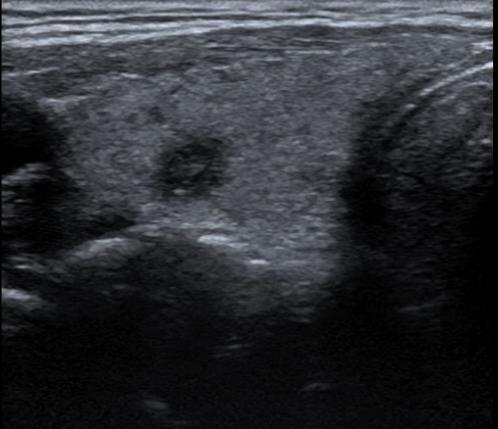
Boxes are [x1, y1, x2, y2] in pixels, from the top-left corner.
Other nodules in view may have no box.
B-mode thyroid ultrasound.
Thyroid nodule at [143, 130, 238, 208]. It was malignant on biopsy.